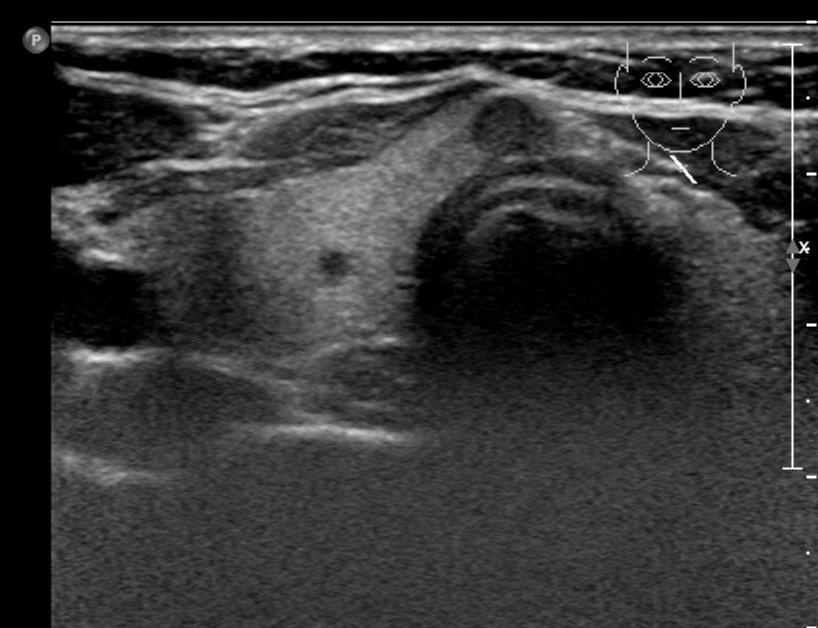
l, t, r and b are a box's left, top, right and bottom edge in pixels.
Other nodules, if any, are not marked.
Ultrasound of the thyroid gland, two-dimensional grey-scale view.
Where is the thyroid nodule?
(l=460, t=86, r=564, b=171)
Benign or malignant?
Biopsy showed a malignant nodule.